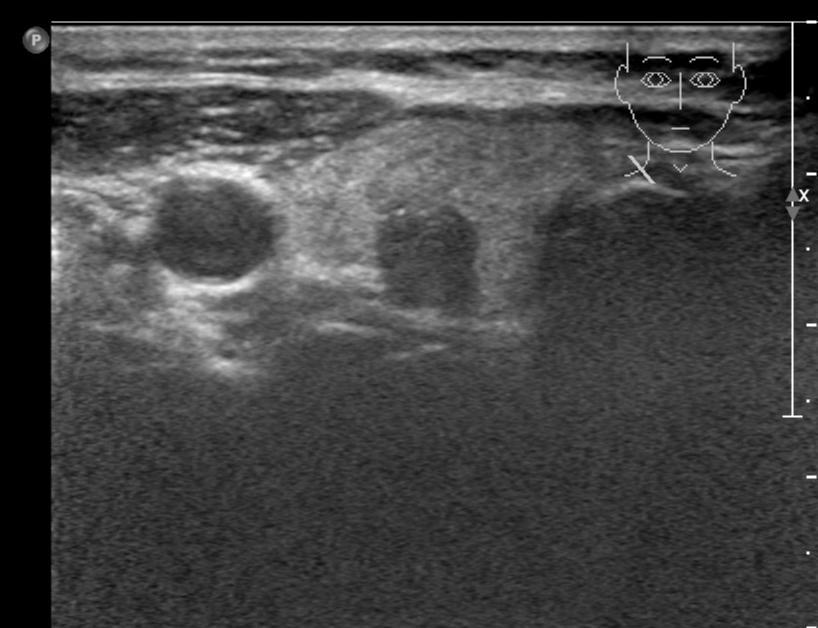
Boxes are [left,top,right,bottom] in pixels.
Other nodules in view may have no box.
Still image from a thyroid ultrasound examination.
The nodule is at [373,191,494,333]. Biopsy showed it to be malignant.